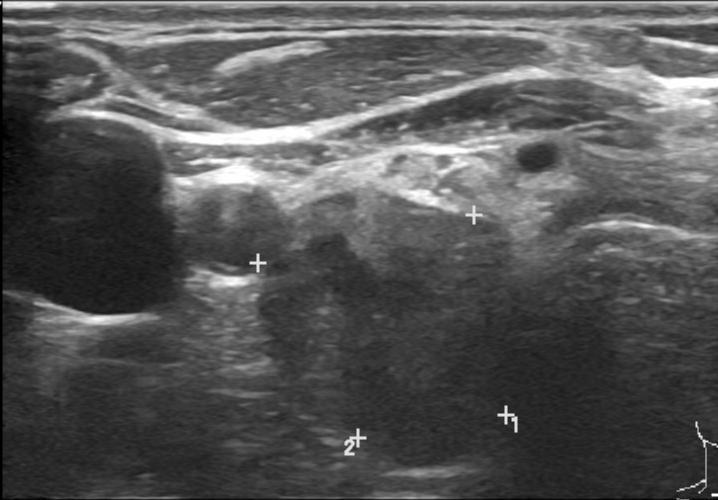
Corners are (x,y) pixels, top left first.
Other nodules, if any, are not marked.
Grey-scale thyroid ultrasound image.
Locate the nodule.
At (254,195) to (525,457).
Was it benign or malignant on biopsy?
Malignant.